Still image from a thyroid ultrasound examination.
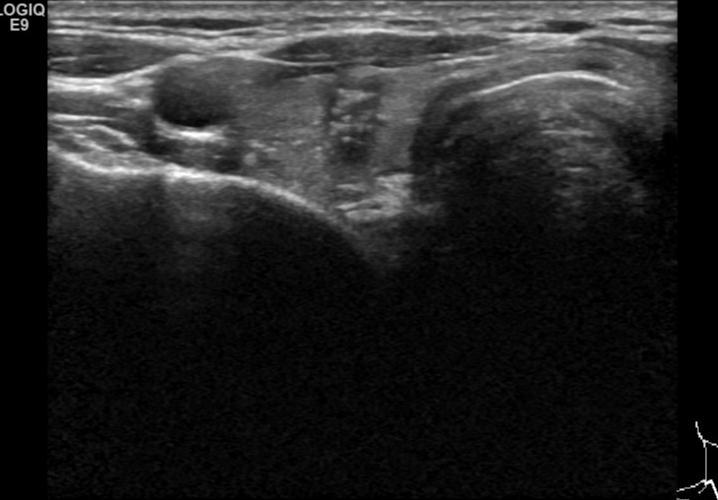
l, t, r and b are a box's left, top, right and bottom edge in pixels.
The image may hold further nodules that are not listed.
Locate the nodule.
At (l=307, t=67, r=400, b=174).
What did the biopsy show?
Malignant on biopsy.